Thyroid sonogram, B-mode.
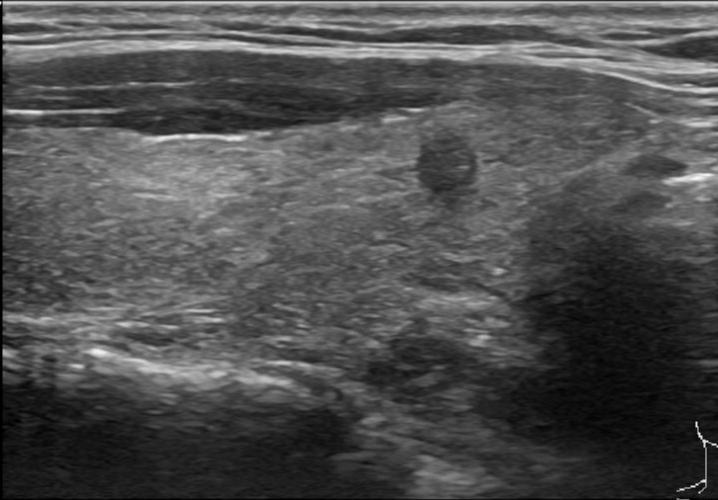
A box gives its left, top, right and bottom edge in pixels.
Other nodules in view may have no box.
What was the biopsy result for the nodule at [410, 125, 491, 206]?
Malignant.